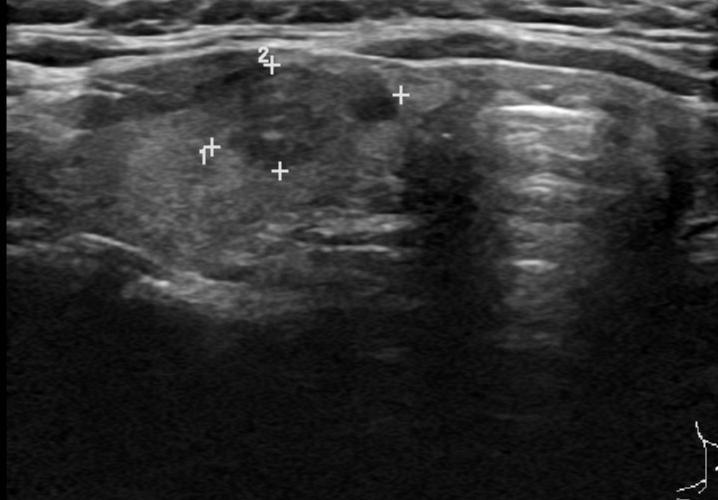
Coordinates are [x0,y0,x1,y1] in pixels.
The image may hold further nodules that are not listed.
B-mode thyroid ultrasound.
Biopsy-proven benign nodule at [220,60,397,167]. Its width is about a quarter of the image's.